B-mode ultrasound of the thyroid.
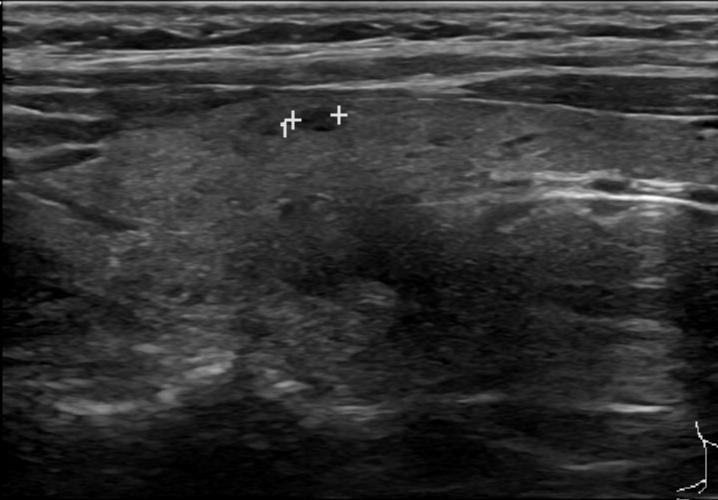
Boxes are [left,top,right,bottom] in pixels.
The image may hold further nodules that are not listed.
{"nodules": [{"box": [297,97,336,139]}], "biopsy": "benign"}